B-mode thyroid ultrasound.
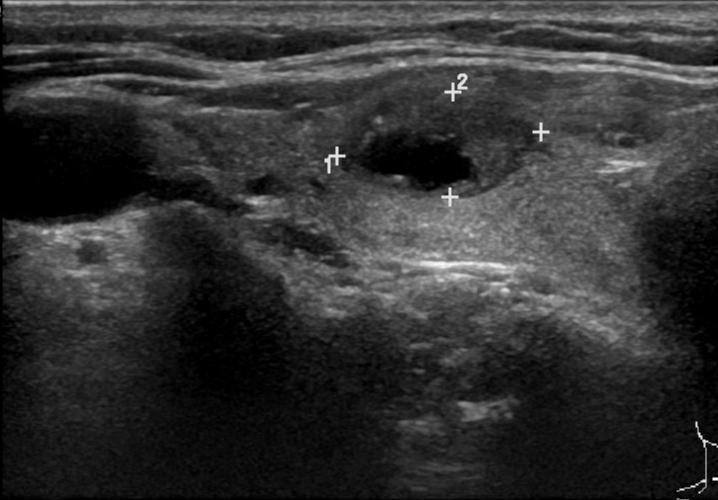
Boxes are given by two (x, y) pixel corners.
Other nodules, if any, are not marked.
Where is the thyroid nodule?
At (346, 91)-(544, 201).
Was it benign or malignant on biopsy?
Benign on biopsy.